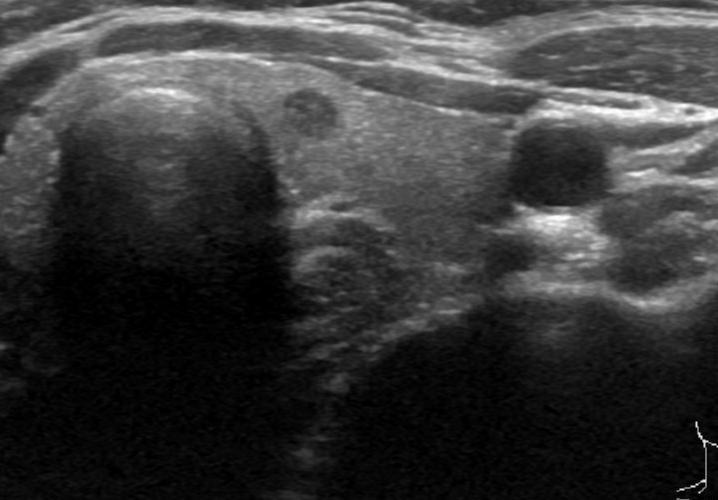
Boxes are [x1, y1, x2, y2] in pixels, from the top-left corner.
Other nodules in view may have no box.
Grey-scale thyroid ultrasound image.
A nodule lies at [274, 78, 343, 151]. Malignant on biopsy.